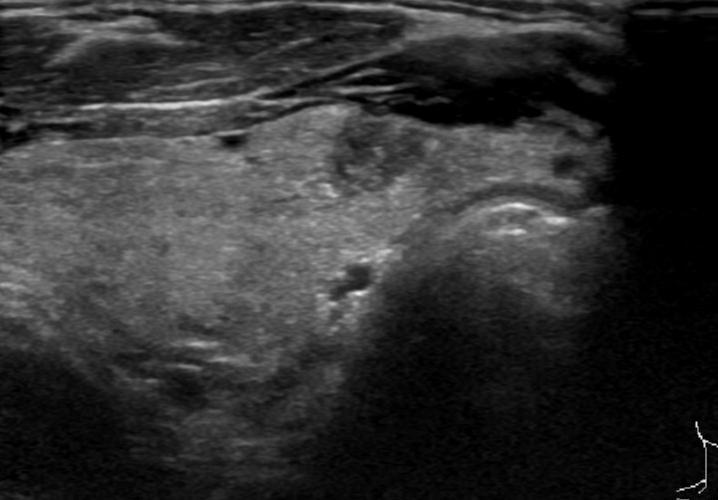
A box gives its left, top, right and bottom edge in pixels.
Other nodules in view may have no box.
B-mode ultrasound of the thyroid.
Biopsy-proven malignant nodule at [317, 107, 436, 198].